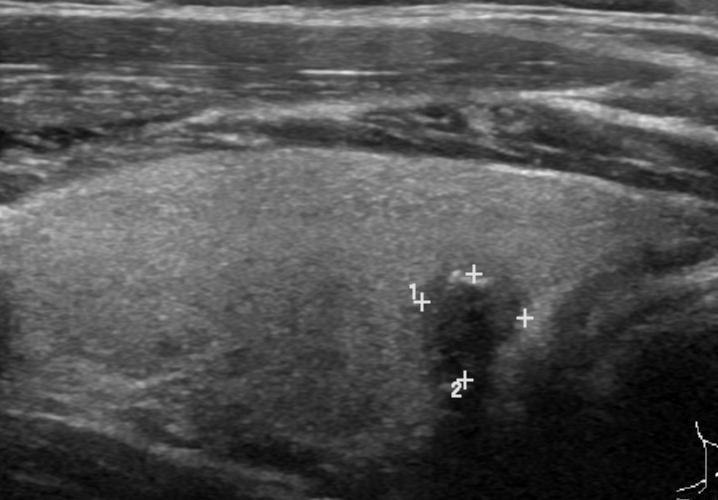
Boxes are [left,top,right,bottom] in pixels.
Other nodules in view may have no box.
Ultrasound of the thyroid gland, two-dimensional grey-scale view.
Findings: The nodule is at [413,259,519,372]. Its width is about a sixth of the image's.
Pathology: Malignant.